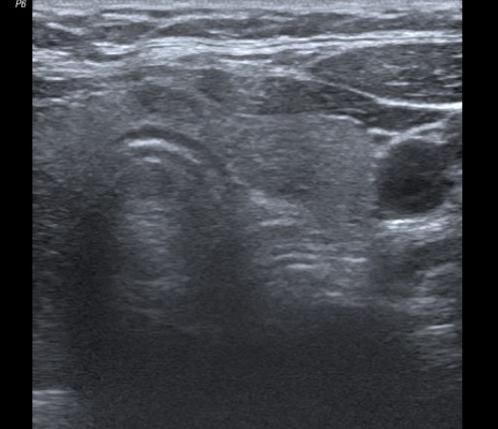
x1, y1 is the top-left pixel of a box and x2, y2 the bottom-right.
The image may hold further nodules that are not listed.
B-mode ultrasound of the thyroid.
Thyroid nodule at (x1=124 y1=75 x2=211 y2=125). Biopsy showed it to be benign.